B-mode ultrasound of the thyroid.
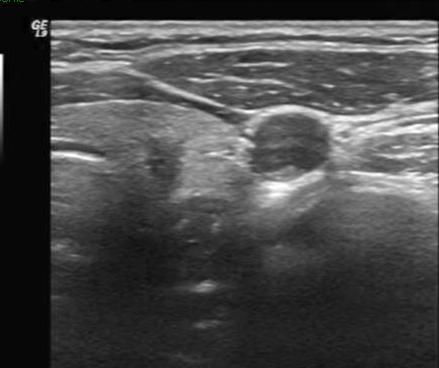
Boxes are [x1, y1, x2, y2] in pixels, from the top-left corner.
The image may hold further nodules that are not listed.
Thyroid nodule at [141, 129, 192, 188]. It spans about an eighth of the image width. Biopsy confirmed a malignant nodule.